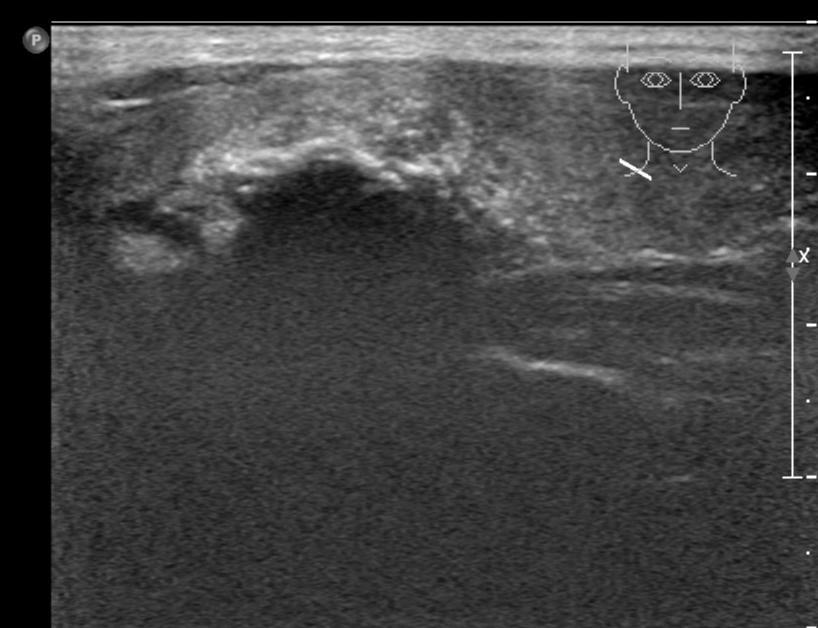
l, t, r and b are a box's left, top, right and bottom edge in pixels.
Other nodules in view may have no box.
Still image from a thyroid ultrasound examination.
FINDINGS
A thyroid nodule is seen at (l=161, t=82, r=531, b=277).
BIOPSY
Malignant.